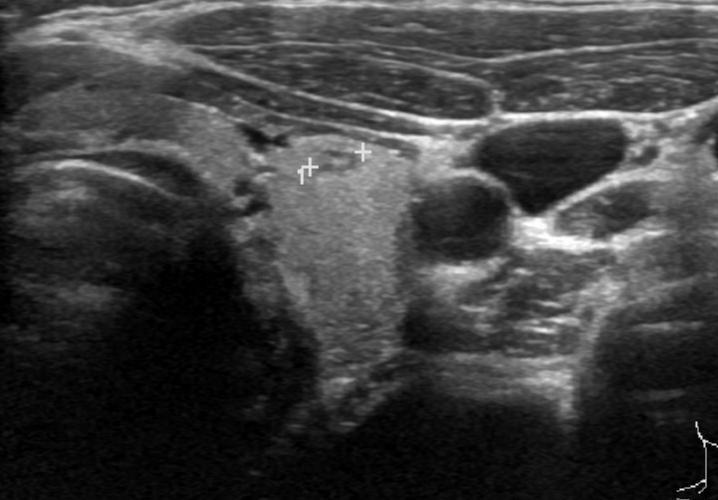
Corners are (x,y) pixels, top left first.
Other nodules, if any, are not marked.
Thyroid sonogram, B-mode.
There is a thyroid nodule at (309,146) to (361,178). Its width is under a tenth of the image's. Biopsy result: benign.